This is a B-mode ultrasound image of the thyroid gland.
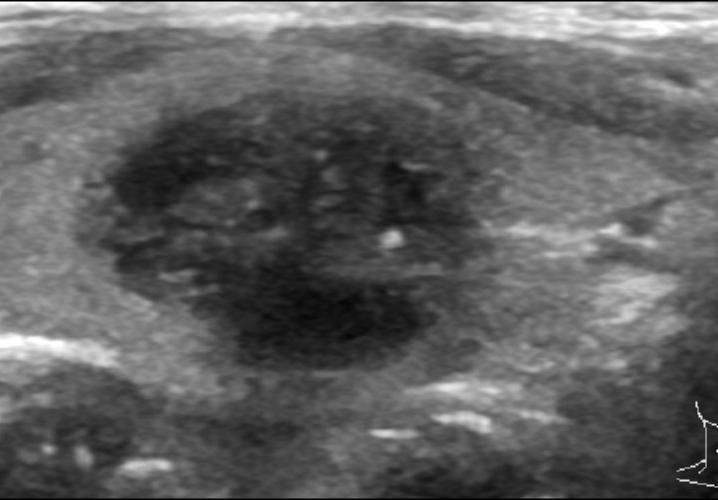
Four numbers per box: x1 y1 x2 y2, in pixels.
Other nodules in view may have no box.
Finding: There is a thyroid nodule at (86 93 488 377).
Outcome: Malignant.